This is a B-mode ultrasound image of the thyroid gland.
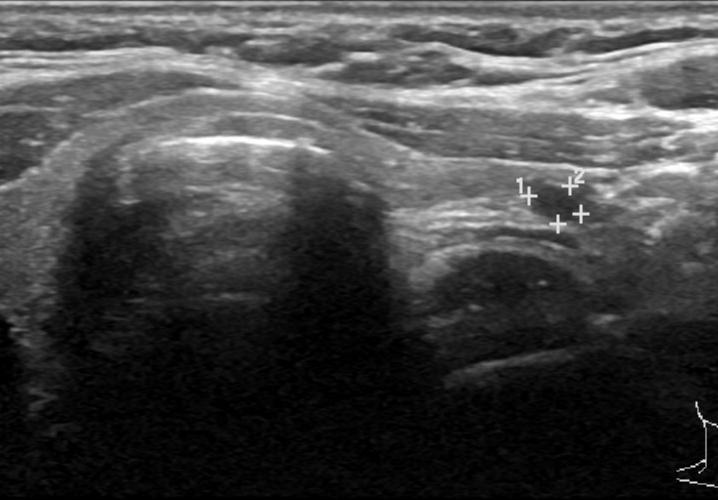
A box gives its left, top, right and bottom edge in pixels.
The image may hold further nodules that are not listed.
FINDINGS
Thyroid nodule at [529, 177, 576, 223].
BIOPSY
Benign nodule.